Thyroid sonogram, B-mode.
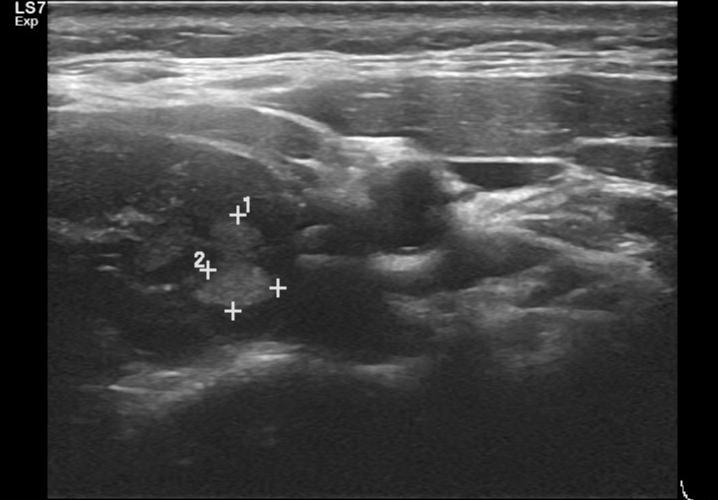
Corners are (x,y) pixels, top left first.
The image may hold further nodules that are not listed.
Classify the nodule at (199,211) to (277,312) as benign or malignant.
Biopsy showed a benign nodule.